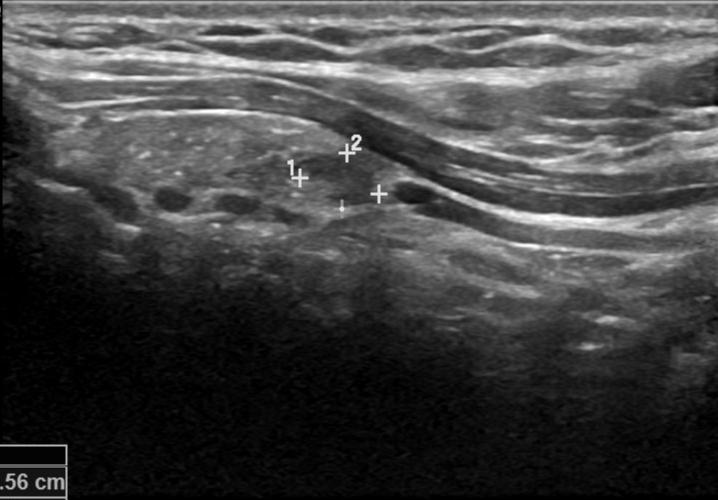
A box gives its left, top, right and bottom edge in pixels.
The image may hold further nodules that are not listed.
B-mode ultrasound of the thyroid.
The nodule is at [299, 148, 377, 204]. It spans about a tenth of the image width. Benign on biopsy.